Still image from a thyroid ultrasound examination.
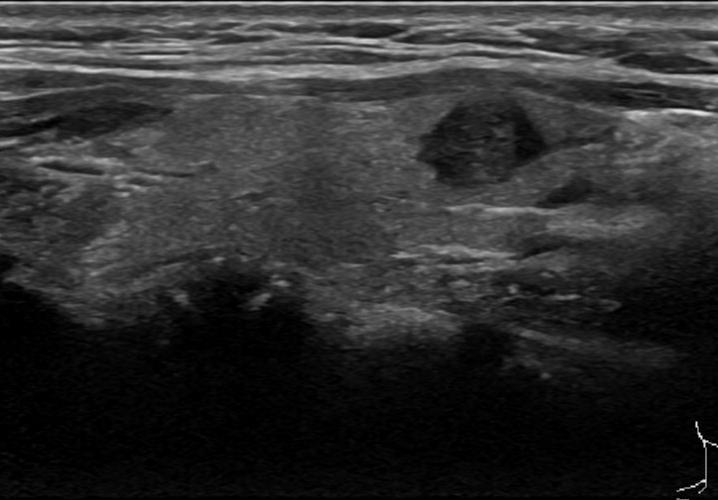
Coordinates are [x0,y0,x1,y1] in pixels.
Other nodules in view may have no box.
Nodule: [407,85,563,189]
Biopsy result: malignant